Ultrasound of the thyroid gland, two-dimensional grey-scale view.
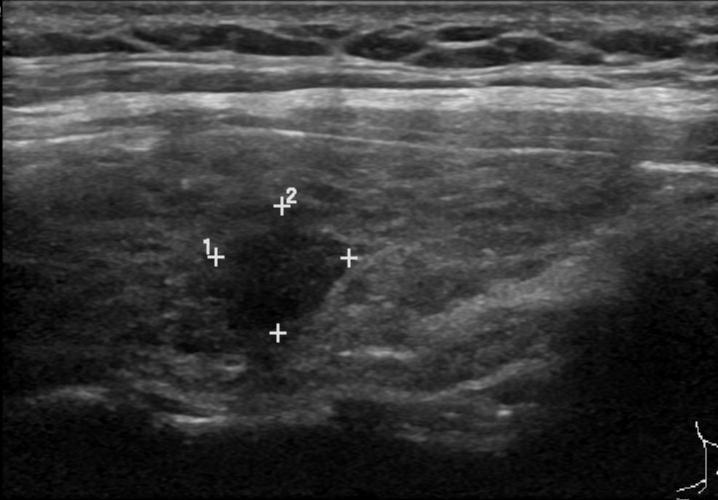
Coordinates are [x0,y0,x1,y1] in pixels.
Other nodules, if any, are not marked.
The nodule is at [217,214,336,329]. Malignant on biopsy.